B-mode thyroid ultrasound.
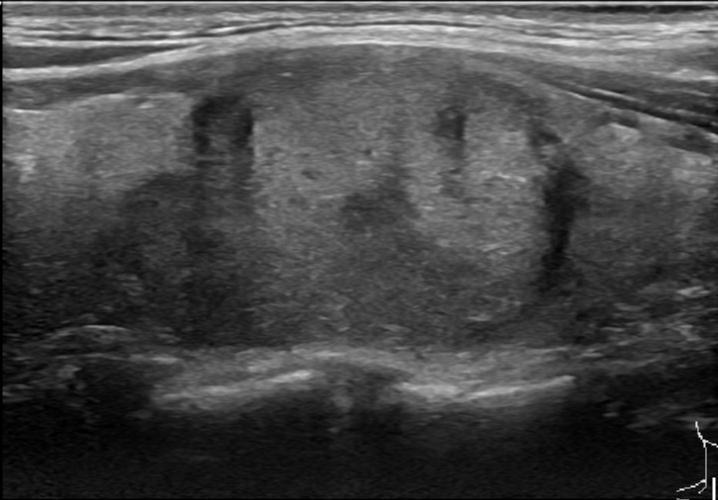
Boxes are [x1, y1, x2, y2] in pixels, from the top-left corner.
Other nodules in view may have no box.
Location: [101, 42, 612, 362]
Pathology: malignant